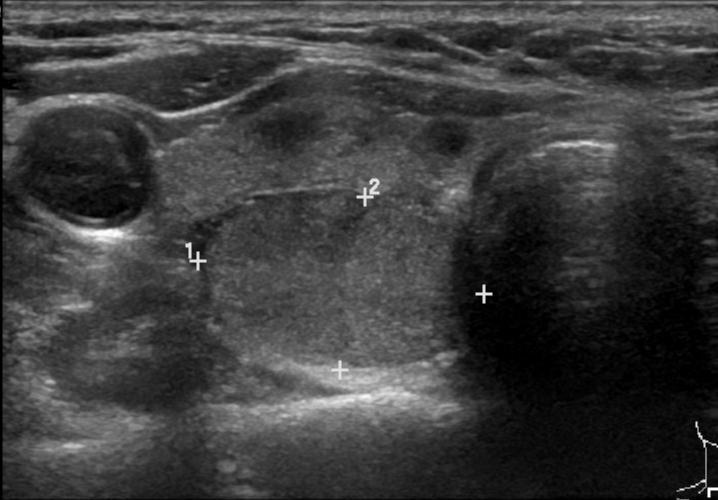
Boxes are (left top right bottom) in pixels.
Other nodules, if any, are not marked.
Still image from a thyroid ultrasound examination.
nodule box: (206 185 464 367)
biopsy: benign